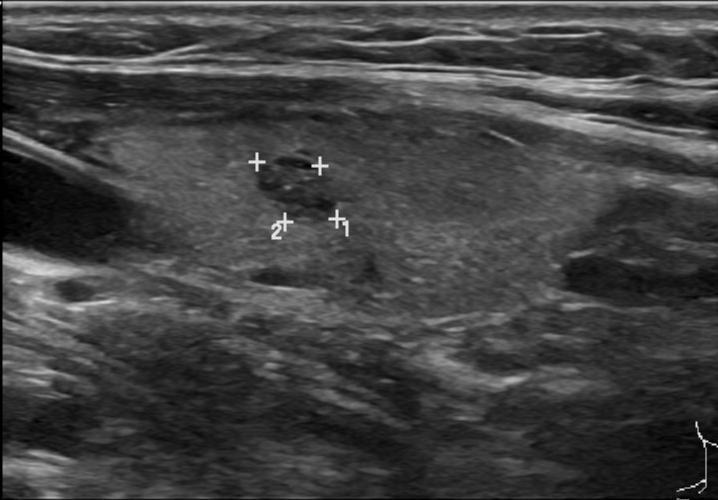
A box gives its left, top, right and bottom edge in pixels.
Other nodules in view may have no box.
Ultrasound of the thyroid gland, two-dimensional grey-scale view.
{"nodules": [{"box": [252, 153, 330, 229]}], "biopsy": "benign"}